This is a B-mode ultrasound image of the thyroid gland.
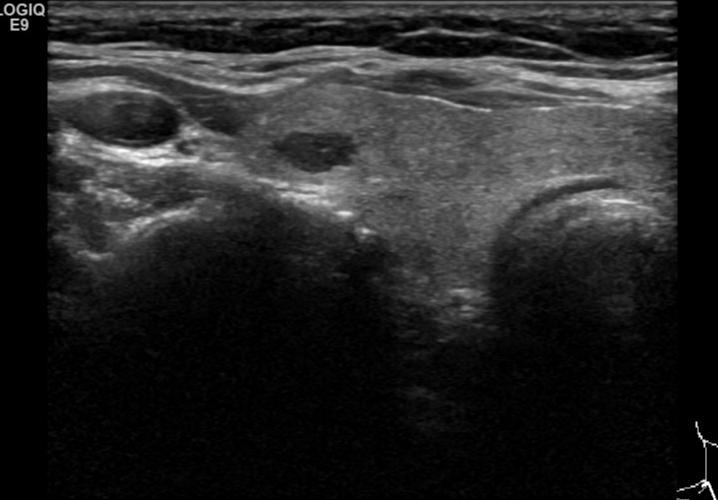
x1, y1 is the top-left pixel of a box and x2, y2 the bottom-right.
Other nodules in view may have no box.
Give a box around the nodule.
The nodule is at (x1=260 y1=122 x2=362 y2=176).
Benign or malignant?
It was benign on biopsy.